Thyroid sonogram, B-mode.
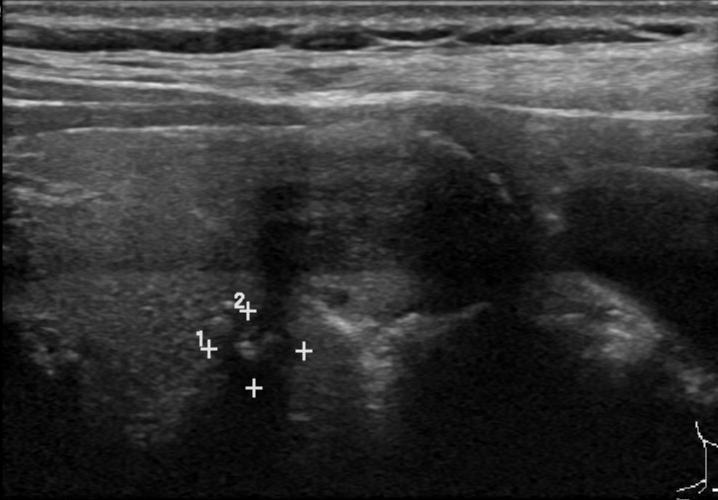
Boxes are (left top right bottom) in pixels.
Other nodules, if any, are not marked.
Location: (217 317 297 377)
Pathology: malignant